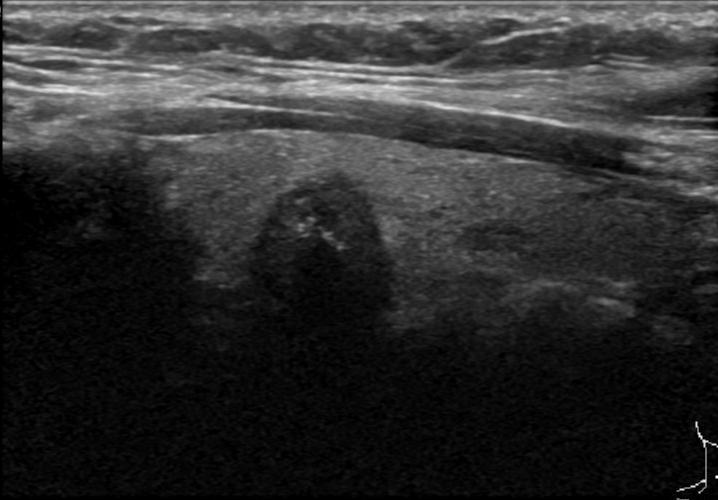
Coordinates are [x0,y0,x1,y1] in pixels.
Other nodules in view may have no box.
Neck ultrasound showing the thyroid, grey scale.
{"nodules": [{"box": [235,161,400,317]}], "biopsy": "malignant"}